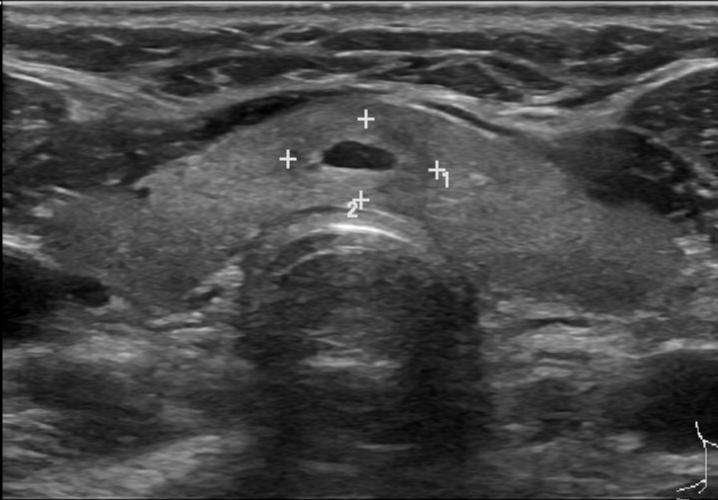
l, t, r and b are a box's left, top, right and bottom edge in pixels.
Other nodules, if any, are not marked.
Ultrasound of the thyroid gland, two-dimensional grey-scale view.
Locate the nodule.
The nodule is at (l=295, t=120, r=426, b=191).
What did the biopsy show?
Biopsy showed a benign nodule.